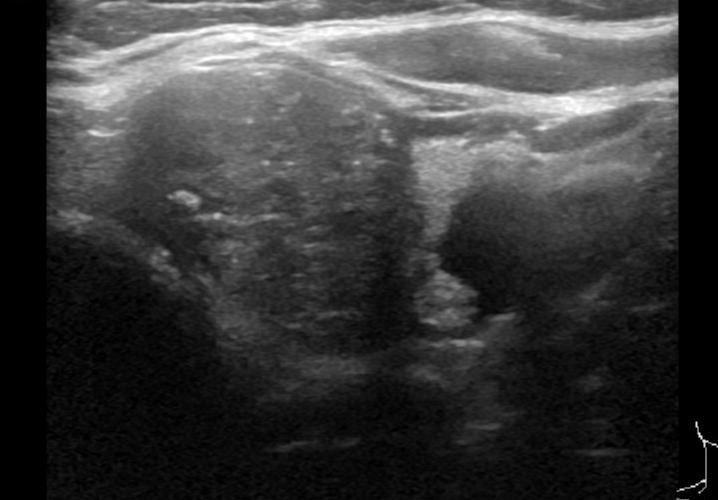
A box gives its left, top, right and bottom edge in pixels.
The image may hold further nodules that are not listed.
Still image from a thyroid ultrasound examination.
Finding: The nodule is at [123, 59, 425, 332].
Outcome: Malignant.